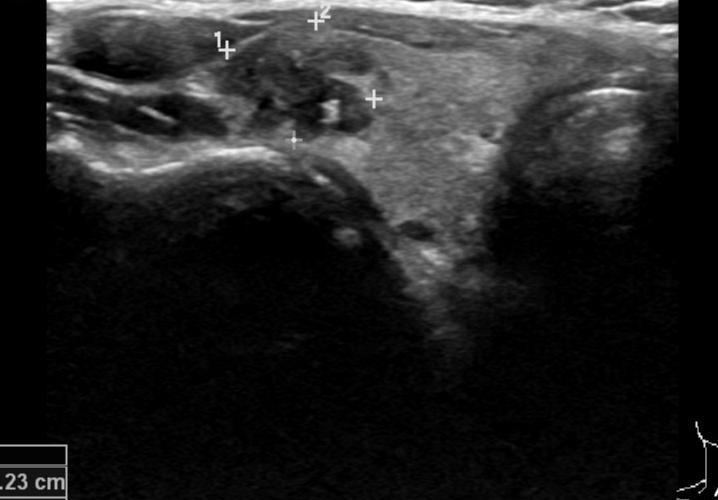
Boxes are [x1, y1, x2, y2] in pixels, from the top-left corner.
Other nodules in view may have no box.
Neck ultrasound showing the thyroid, grey scale.
{"nodules": [{"box": [228, 18, 371, 133]}], "biopsy": "malignant"}